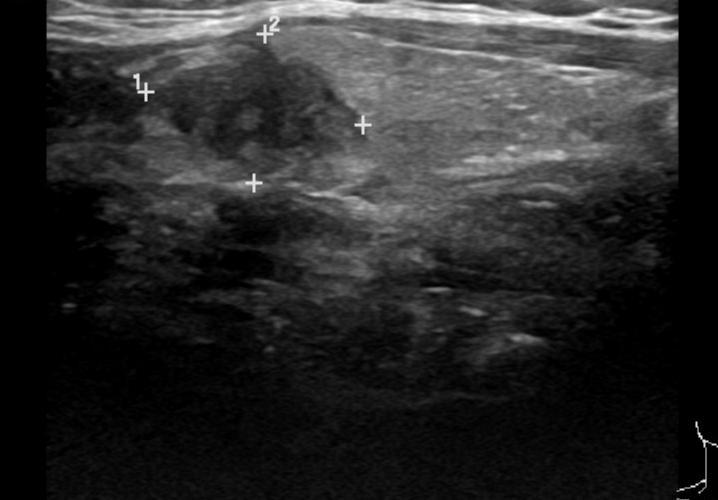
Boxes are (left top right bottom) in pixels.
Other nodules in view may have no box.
Ultrasound of the thyroid gland, two-dimensional grey-scale view.
Finding: There is a thyroid nodule at (149 38 362 171). It spans about a third of the image width.
Outcome: Malignant.